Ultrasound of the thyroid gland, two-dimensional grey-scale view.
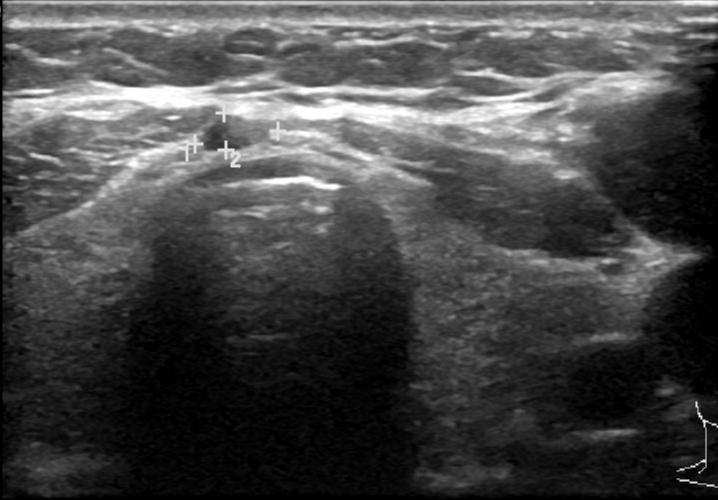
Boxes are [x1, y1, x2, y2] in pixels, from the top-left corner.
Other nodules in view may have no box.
Benign nodule (biopsy-confirmed): [197, 117, 272, 148].